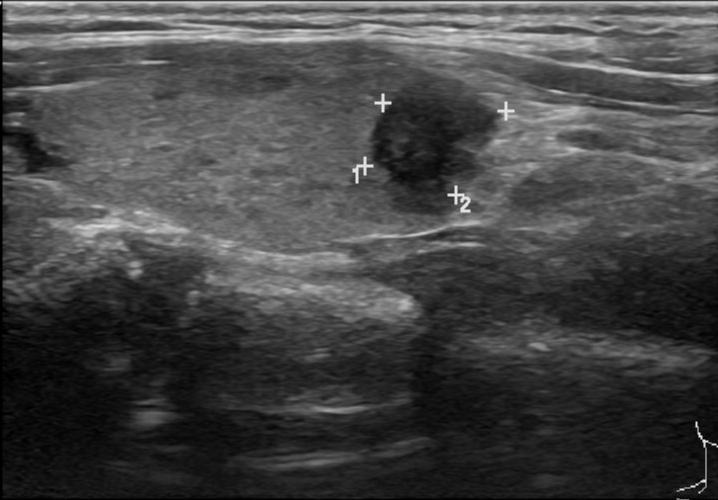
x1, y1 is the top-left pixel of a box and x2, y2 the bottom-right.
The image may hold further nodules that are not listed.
Ultrasound of the thyroid gland, two-dimensional grey-scale view.
There is a thyroid nodule at (x1=361 y1=68 x2=500 y2=209). Biopsy result: malignant.